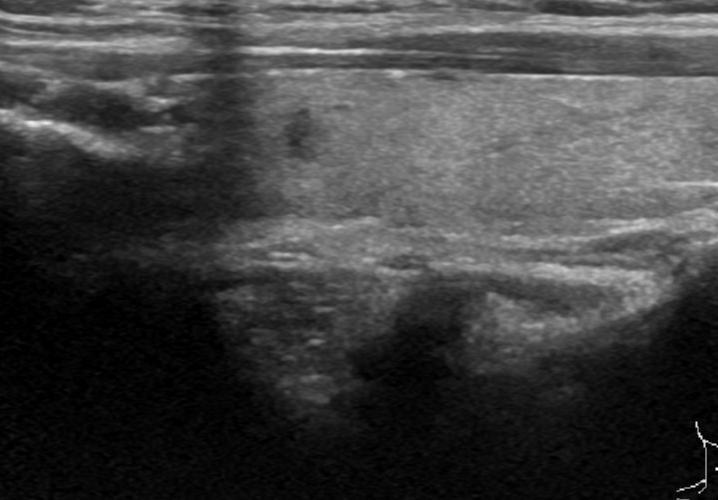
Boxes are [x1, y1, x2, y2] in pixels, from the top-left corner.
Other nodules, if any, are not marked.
B-mode ultrasound of the thyroid.
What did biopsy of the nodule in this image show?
Biopsy showed a malignant nodule.
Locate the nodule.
At [275, 98, 332, 172].